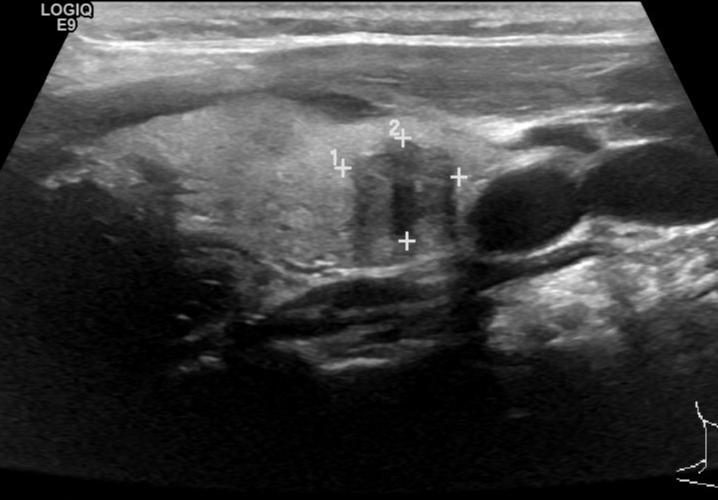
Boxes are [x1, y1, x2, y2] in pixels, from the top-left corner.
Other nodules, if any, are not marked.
Neck ultrasound showing the thyroid, grey scale.
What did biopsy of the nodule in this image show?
Malignant.
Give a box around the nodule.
The nodule is at [348, 139, 460, 232].